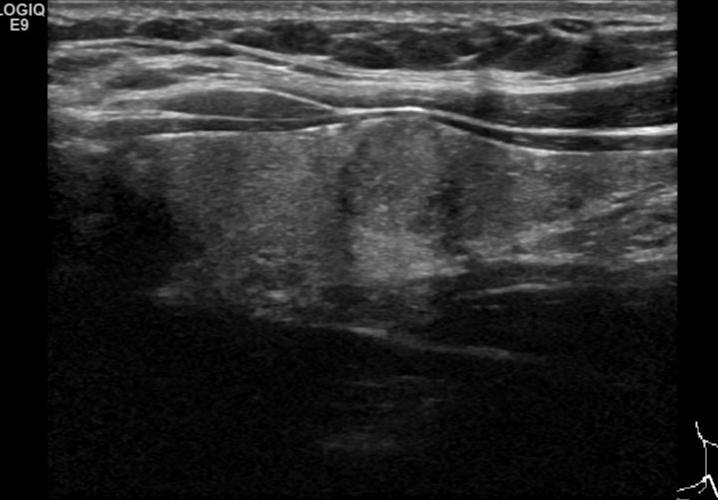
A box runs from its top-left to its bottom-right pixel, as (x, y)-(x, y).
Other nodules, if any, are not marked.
B-mode thyroid ultrasound.
A nodule lies at (327, 107)-(489, 244). Malignant on biopsy.